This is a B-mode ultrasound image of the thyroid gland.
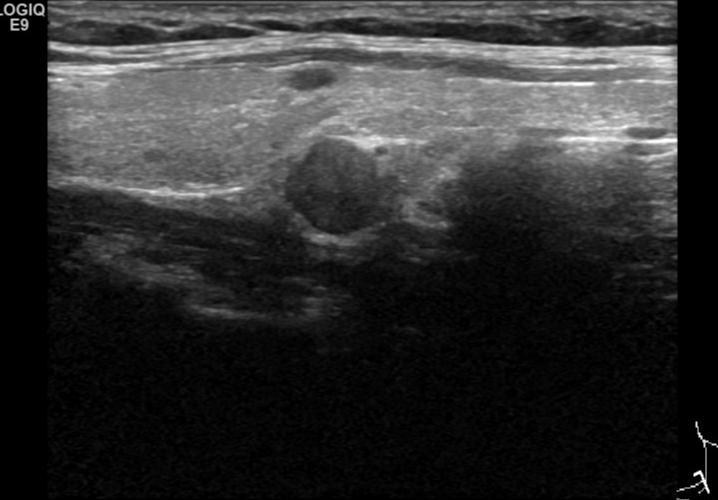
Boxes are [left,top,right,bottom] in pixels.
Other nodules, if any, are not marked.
Pathology: malignant
Location: [269,123,412,242]